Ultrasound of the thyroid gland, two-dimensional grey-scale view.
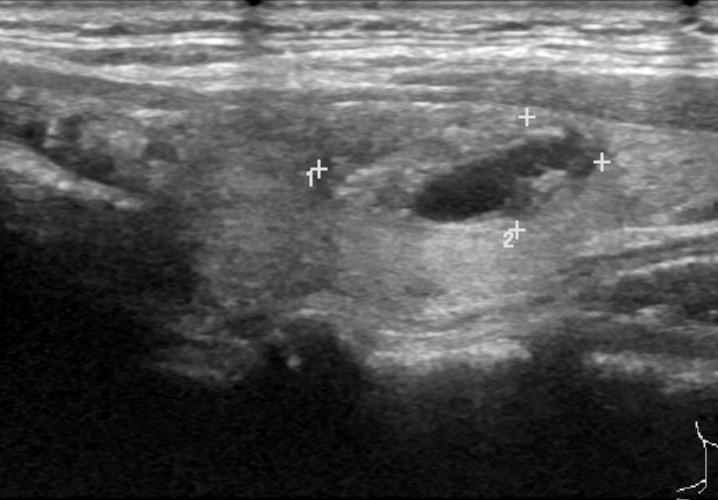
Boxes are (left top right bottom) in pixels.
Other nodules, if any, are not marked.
Malignant nodule (biopsy-confirmed): (328 118 598 227).